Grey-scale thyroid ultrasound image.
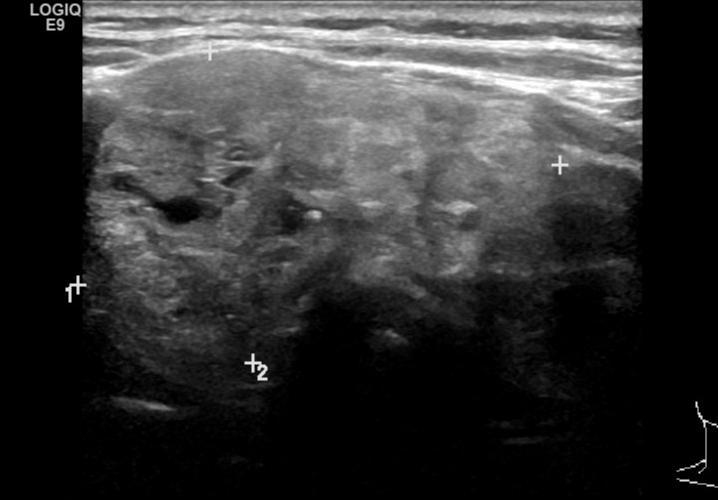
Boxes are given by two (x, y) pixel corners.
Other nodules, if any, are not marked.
There is a thyroid nodule at (100, 56)-(564, 355). Biopsy result: benign.